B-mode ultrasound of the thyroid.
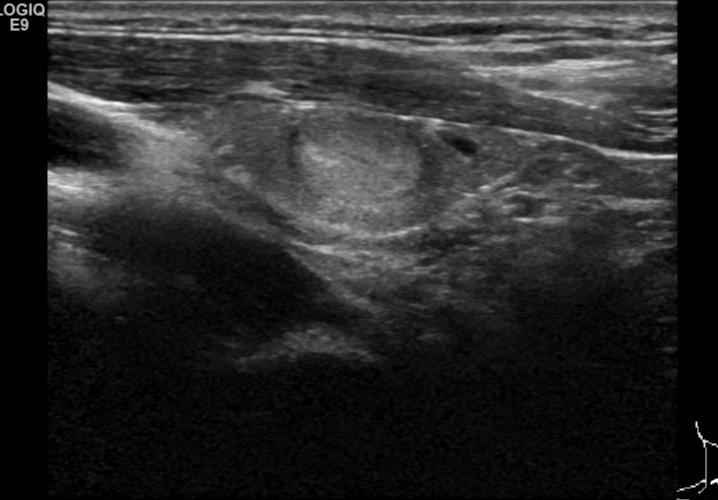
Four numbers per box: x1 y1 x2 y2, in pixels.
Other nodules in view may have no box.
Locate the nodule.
The nodule is at (266 108 452 212).
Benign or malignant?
Benign.